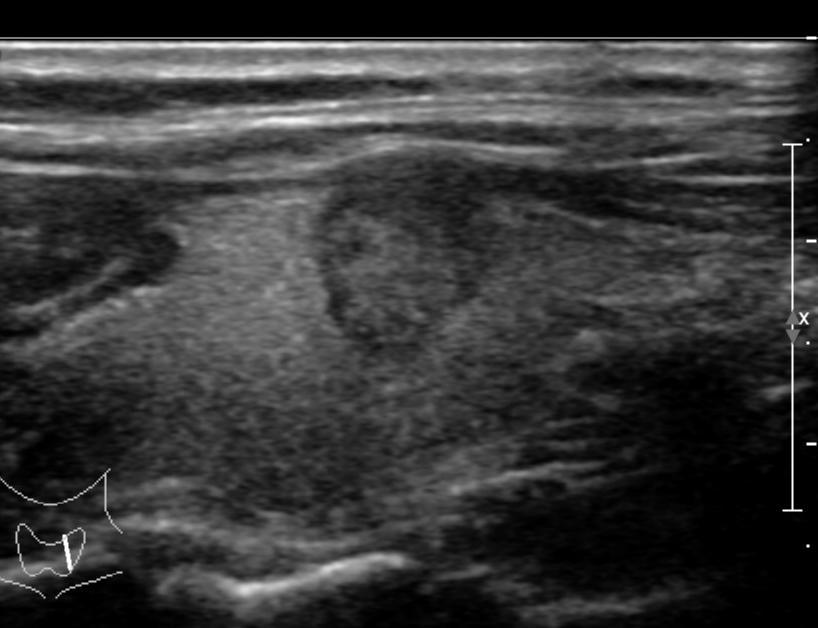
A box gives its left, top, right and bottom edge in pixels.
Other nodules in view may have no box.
Still image from a thyroid ultrasound examination.
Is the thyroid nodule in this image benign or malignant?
It was malignant on biopsy.
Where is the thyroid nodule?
At [306, 171, 517, 361].